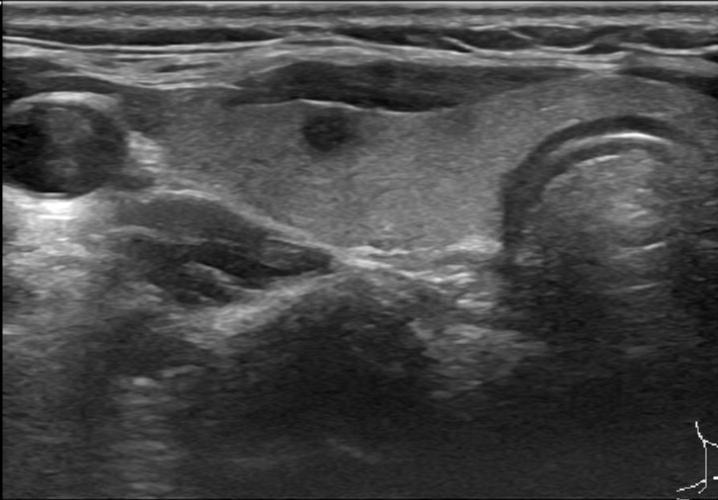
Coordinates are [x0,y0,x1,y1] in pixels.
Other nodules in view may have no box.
Thyroid sonogram, B-mode.
biopsy: malignant
nodule box: [292,102,372,160]